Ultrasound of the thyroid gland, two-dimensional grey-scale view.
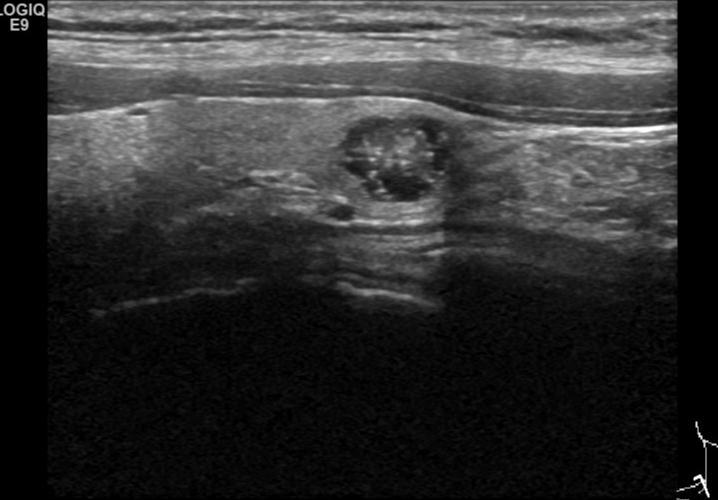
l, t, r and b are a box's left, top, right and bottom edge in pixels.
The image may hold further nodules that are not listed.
Nodule: (l=337, t=102, r=468, b=214)
Biopsy result: malignant